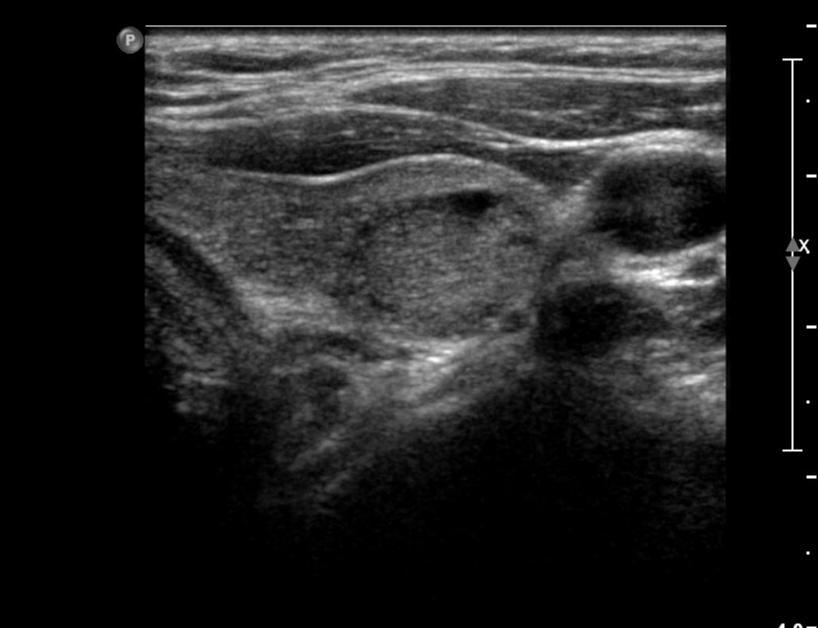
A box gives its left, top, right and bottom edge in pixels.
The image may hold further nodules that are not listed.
Neck ultrasound showing the thyroid, grey scale.
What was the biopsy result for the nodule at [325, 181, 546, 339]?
Biopsy showed a benign nodule.